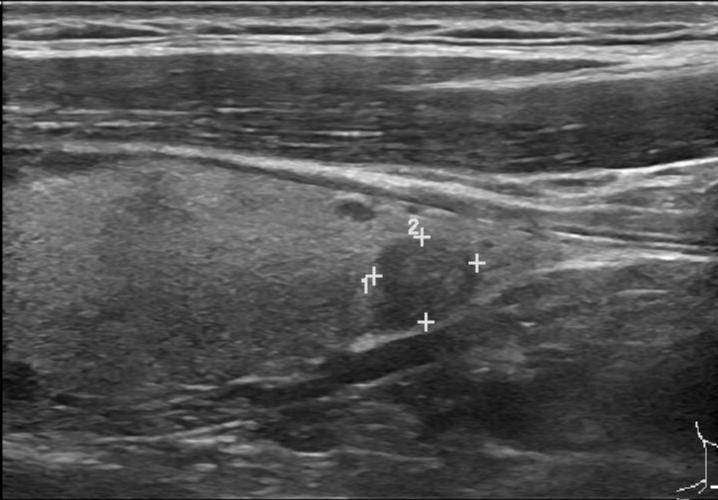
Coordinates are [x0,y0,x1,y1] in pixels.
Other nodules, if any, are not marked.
Neck ultrasound showing the thyroid, grey scale.
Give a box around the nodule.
At [373,230,471,316].
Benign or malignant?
Malignant.